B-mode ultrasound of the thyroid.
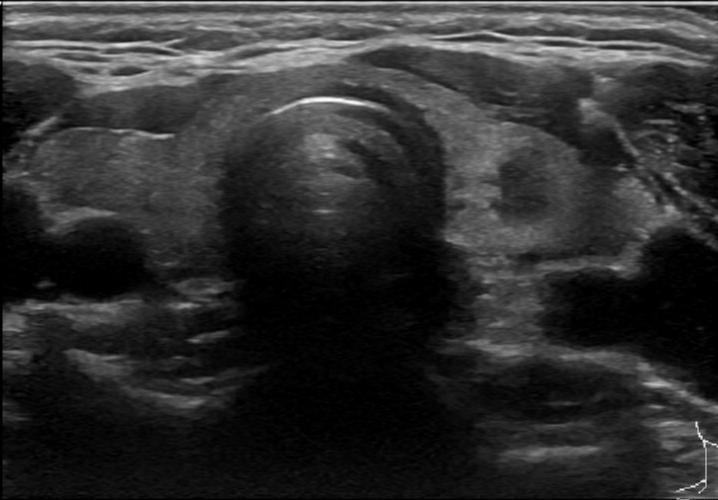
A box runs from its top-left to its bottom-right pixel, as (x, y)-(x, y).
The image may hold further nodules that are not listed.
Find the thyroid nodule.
The nodule is at (484, 145)-(561, 235).
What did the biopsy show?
Malignant on biopsy.